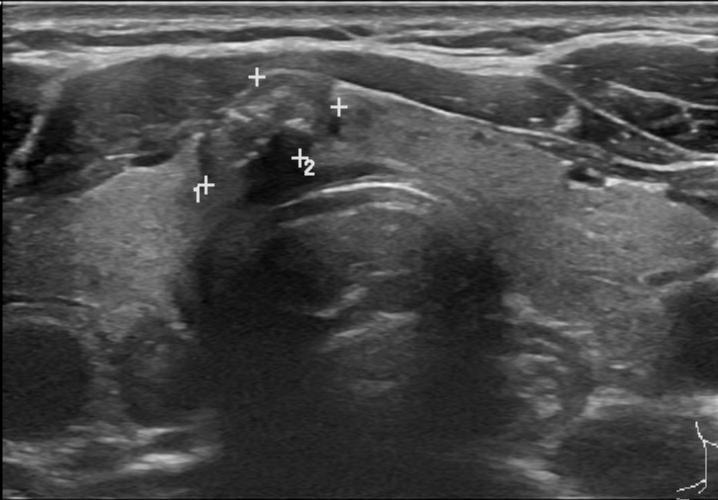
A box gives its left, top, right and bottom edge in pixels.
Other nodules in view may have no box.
Still image from a thyroid ultrasound examination.
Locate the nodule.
At [192, 83, 348, 178].
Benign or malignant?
Biopsy showed a malignant nodule.